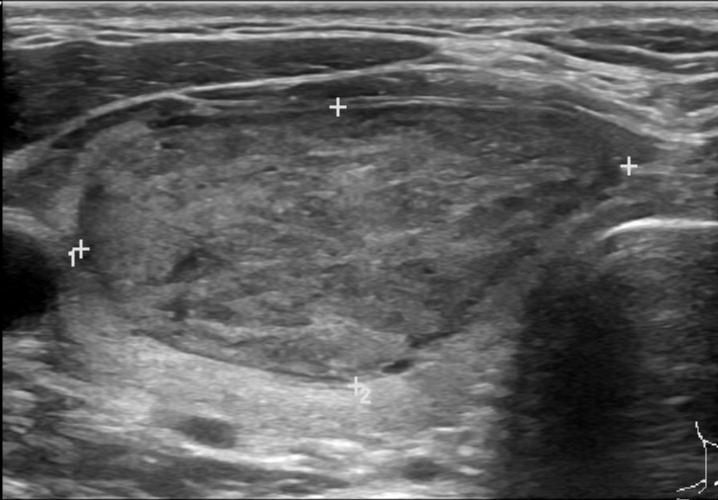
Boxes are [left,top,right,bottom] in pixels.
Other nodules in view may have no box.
Thyroid sonogram, B-mode.
A nodule lies at [77,93,631,399]. It spans about three quarters of the image width. Biopsy confirmed a malignant nodule.